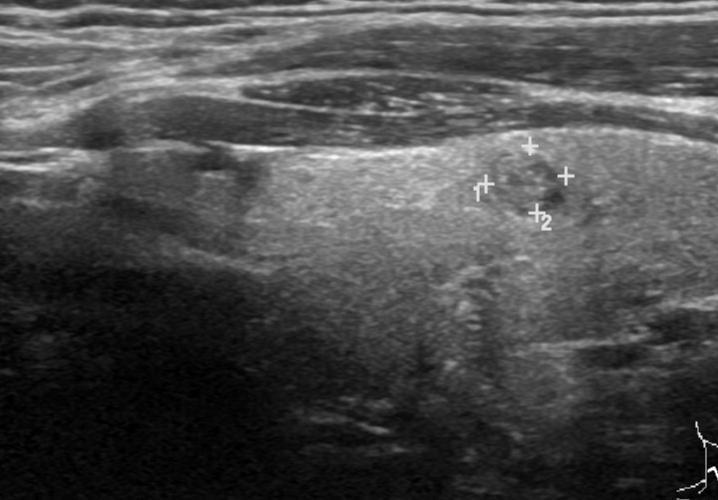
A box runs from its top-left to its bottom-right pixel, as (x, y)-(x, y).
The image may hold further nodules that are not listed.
Neck ultrasound showing the thyroid, grey scale.
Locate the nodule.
(485, 151)-(563, 216)
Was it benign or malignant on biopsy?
Malignant.